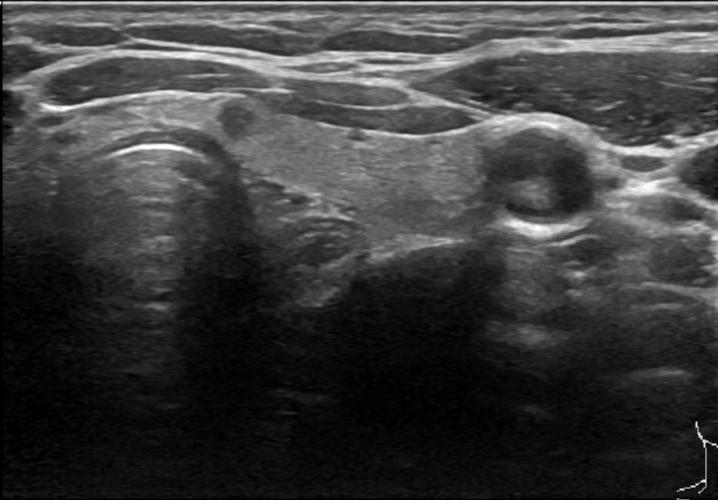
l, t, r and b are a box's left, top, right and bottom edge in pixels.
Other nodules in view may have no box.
B-mode thyroid ultrasound.
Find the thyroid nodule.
The nodule is at (l=213, t=90, r=261, b=142).
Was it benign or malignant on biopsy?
Malignant.